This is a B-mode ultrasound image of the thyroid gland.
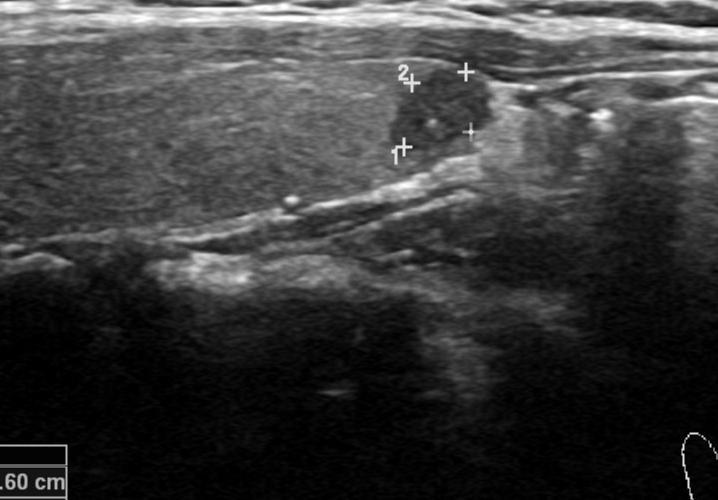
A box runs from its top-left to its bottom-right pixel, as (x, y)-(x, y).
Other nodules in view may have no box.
A thyroid nodule is seen at (390, 61)-(497, 158). Biopsy result: malignant.